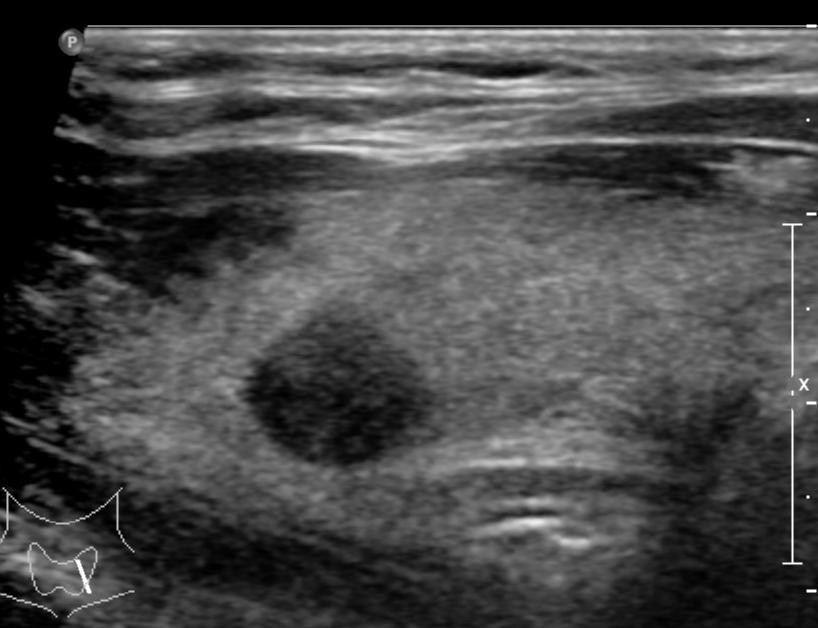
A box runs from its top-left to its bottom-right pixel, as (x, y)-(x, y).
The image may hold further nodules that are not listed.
Ultrasound of the thyroid gland, two-dimensional grey-scale view.
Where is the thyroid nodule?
At (232, 288)-(435, 479).
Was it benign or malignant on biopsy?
Malignant on biopsy.